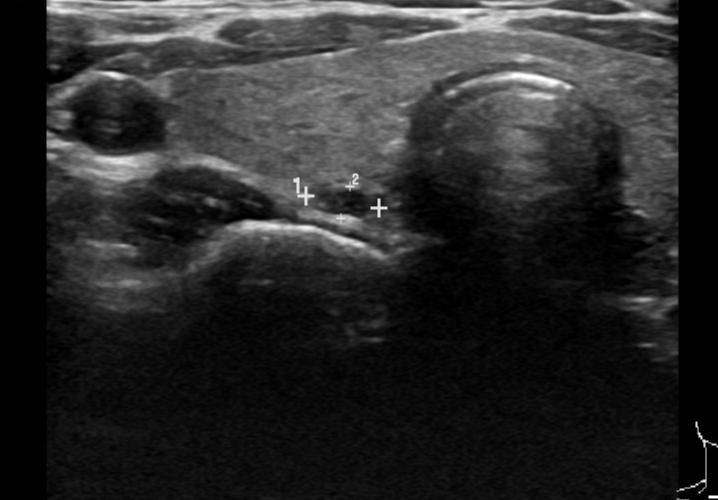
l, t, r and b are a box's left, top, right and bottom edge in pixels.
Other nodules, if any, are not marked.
B-mode ultrasound of the thyroid.
A thyroid nodule occupies (l=306, t=174, r=376, b=220). Biopsy confirmed a benign nodule.